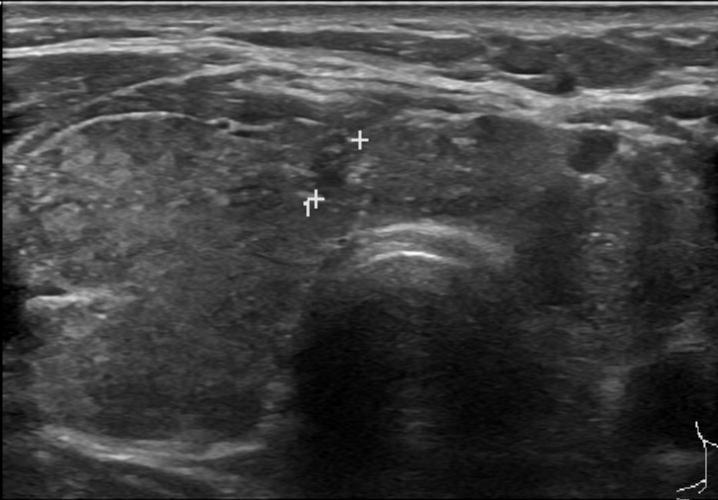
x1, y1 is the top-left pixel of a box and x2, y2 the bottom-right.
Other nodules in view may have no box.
B-mode thyroid ultrasound.
There is a thyroid nodule at (x1=311 y1=127 x2=352 y2=192). It spans less than a tenth of the image width. Biopsy showed it to be benign.